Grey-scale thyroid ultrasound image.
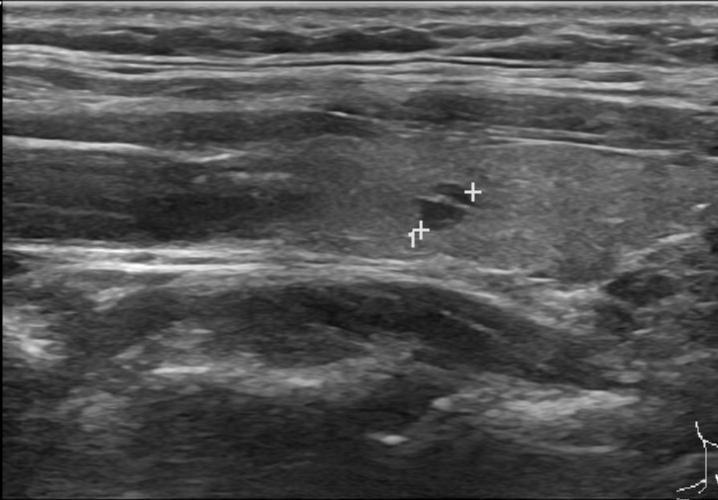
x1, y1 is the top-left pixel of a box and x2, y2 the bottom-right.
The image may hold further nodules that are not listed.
There is a thyroid nodule at (x1=417 y1=178 x2=472 y2=234). Its width is under a tenth of the image's. The biopsy-confirmed diagnosis is benign.